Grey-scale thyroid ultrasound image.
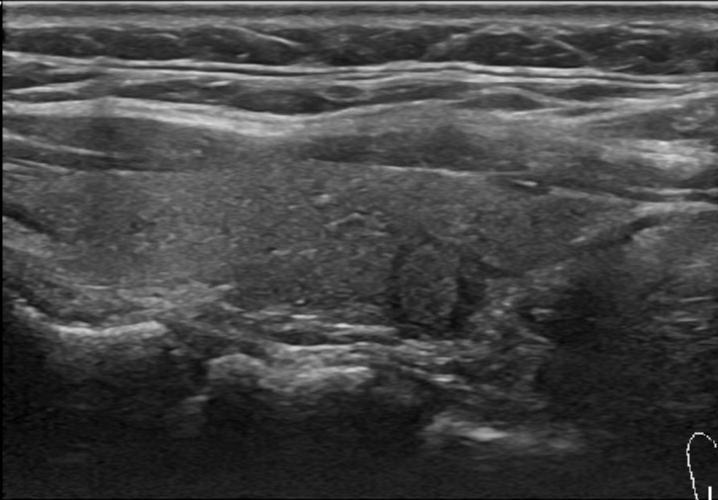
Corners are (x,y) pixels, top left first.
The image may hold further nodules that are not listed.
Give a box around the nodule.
The nodule is at (373,228) to (498,355).
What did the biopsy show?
Biopsy showed a malignant nodule.